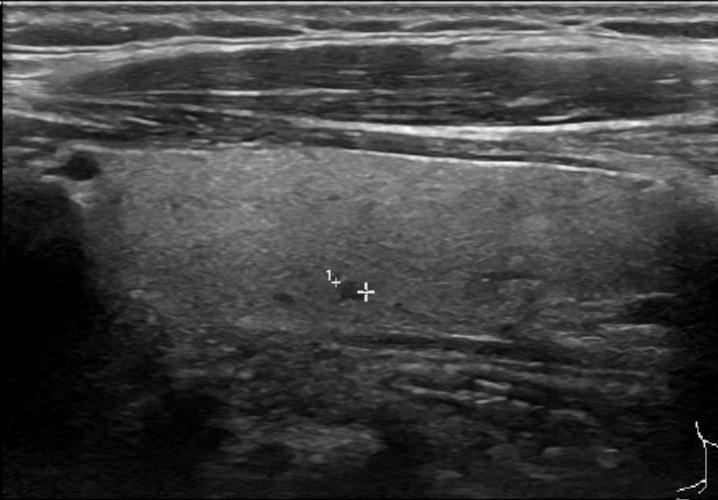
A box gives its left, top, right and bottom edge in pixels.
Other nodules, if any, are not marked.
B-mode thyroid ultrasound.
A thyroid nodule occupies [333, 269, 361, 308]. Biopsy result: benign.